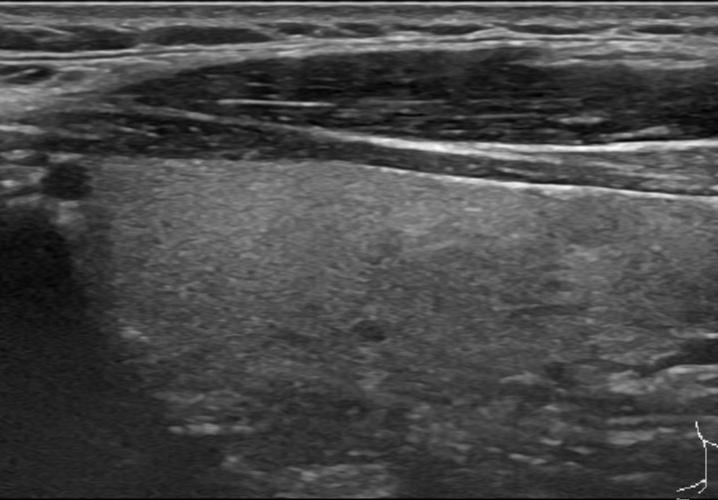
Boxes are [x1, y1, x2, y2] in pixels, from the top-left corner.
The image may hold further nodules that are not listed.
This is a B-mode ultrasound image of the thyroid gland.
Nodule: [348, 308, 393, 346]
Biopsy result: benign